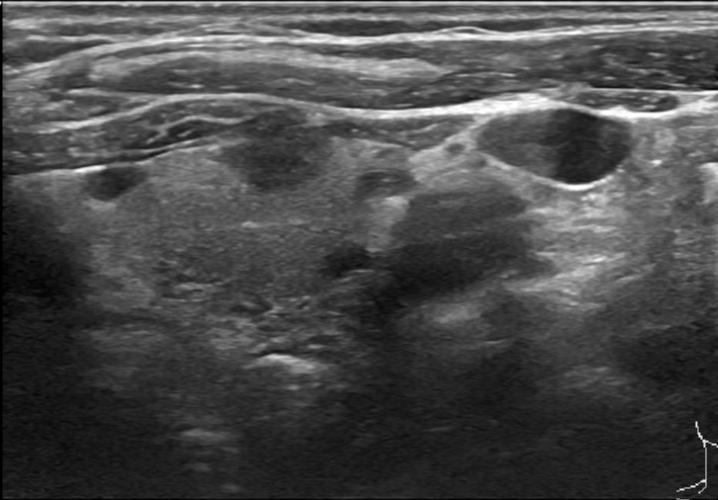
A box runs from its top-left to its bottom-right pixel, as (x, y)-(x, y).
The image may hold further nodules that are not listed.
Still image from a thyroid ultrasound examination.
Findings: There is a thyroid nodule at (200, 106)-(349, 204).
Pathology: Malignant.